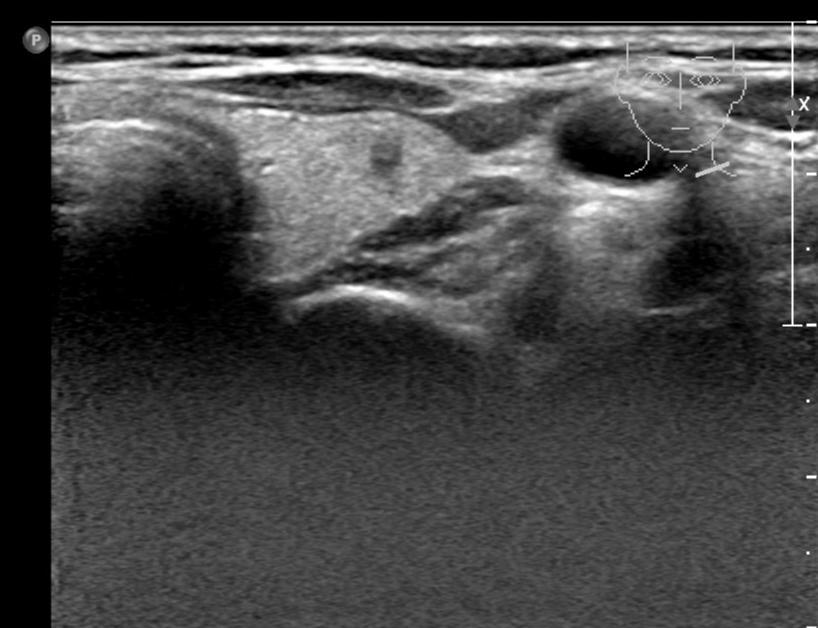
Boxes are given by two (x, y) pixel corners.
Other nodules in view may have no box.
Thyroid sonogram, B-mode.
nodule box: (364, 116)-(407, 183)
biopsy: malignant